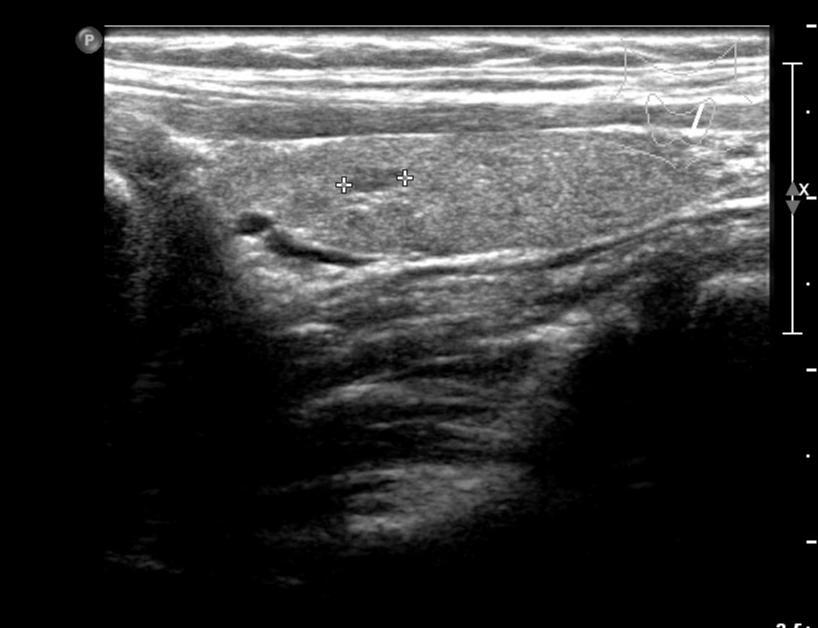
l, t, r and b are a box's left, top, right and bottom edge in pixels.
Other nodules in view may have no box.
Thyroid sonogram, B-mode.
Finding: The nodule is at (l=344, t=160, r=399, b=200).
Outcome: Benign nodule.